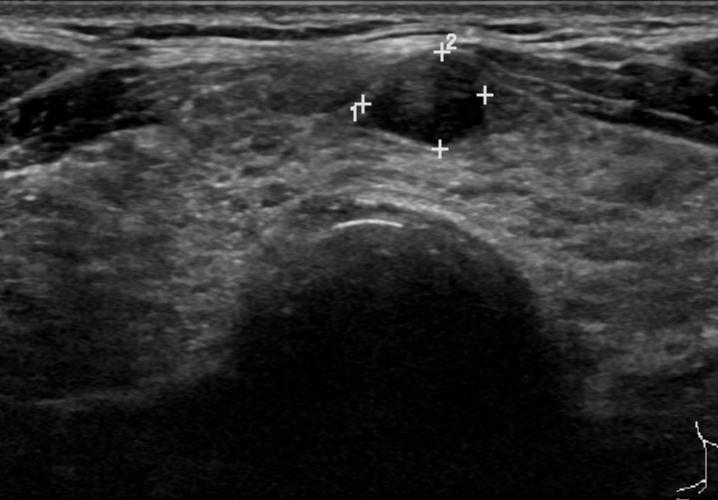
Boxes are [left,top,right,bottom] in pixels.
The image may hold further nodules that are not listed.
Still image from a thyroid ultrasound examination.
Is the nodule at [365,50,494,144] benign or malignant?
Biopsy showed a benign nodule.